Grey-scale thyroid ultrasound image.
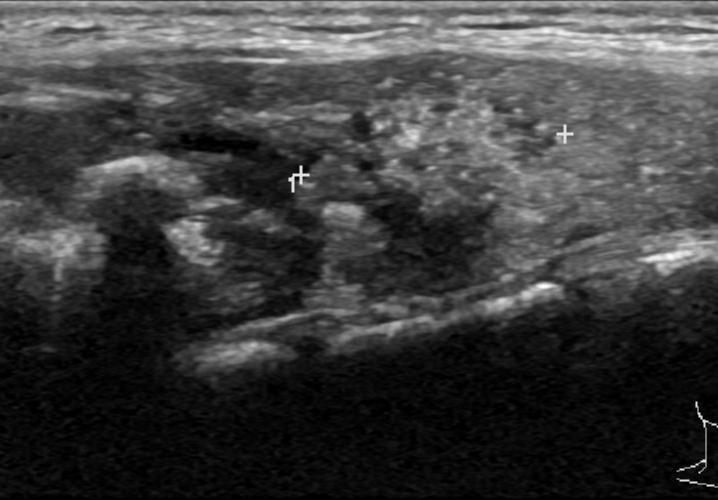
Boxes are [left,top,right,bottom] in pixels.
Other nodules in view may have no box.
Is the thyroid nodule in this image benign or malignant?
Malignant.
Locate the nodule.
[301,66,551,248]